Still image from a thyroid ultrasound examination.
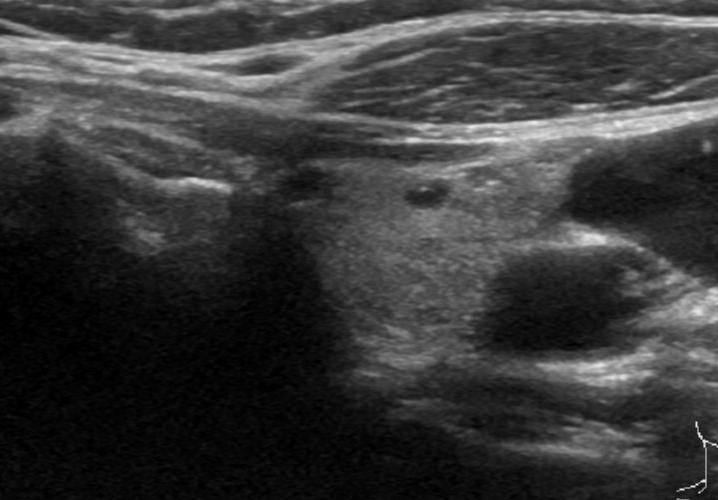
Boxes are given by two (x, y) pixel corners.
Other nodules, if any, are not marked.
Biopsy-proven benign nodule at (397, 171)-(453, 214).